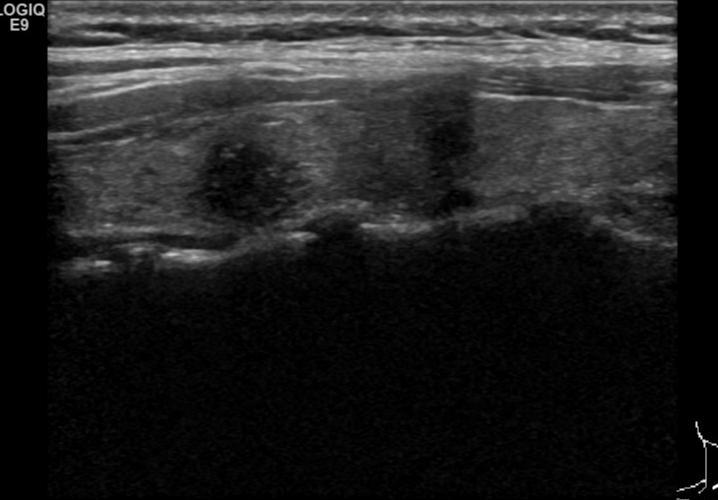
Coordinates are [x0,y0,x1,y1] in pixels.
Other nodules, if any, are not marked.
Still image from a thyroid ultrasound examination.
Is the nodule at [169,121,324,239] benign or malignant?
Biopsy showed a malignant nodule.